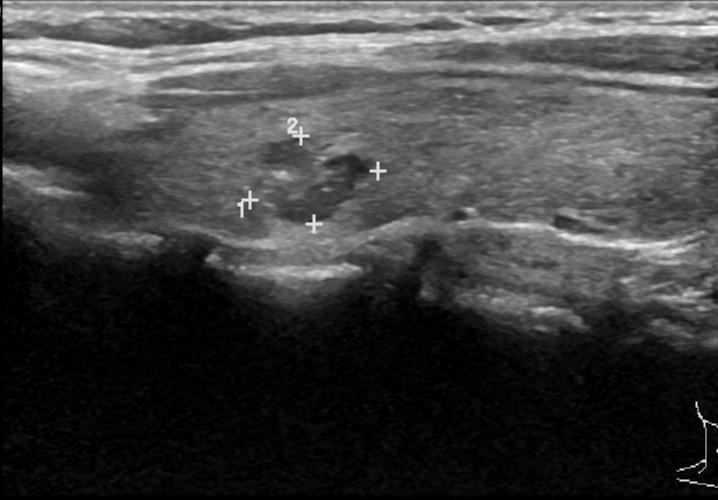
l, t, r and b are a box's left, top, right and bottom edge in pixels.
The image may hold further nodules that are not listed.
B-mode ultrasound of the thyroid.
A thyroid nodule is seen at (l=248, t=138, r=374, b=219). It spans about a sixth of the image width. Biopsy showed it to be malignant.